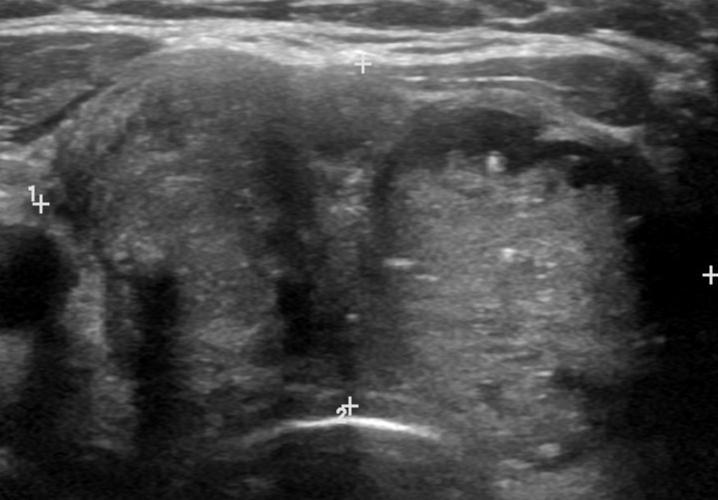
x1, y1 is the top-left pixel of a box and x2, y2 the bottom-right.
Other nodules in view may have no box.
Still image from a thyroid ultrasound examination.
nodule box: (x1=42 y1=53 x2=708 y2=468)
biopsy: malignant